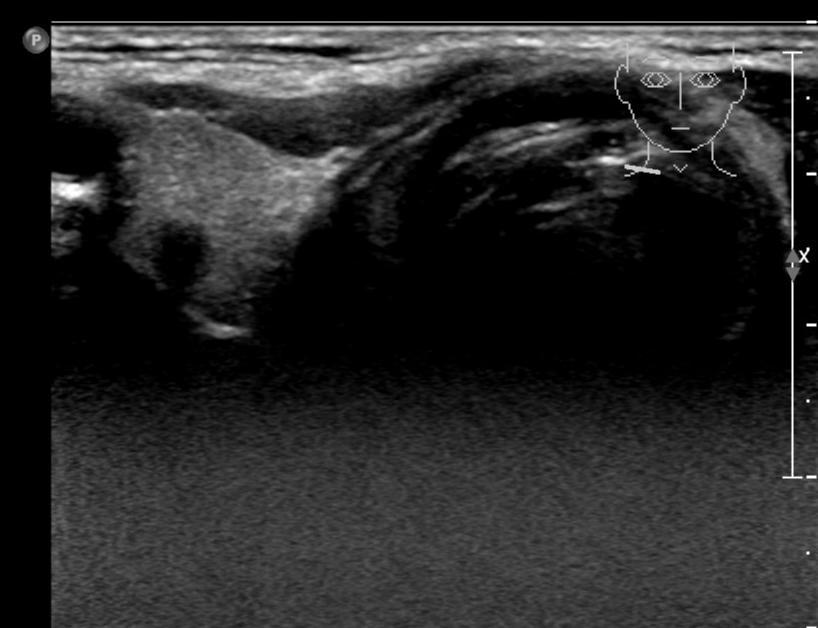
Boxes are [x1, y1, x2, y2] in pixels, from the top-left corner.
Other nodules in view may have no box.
Ultrasound of the thyroid gland, two-dimensional grey-scale view.
There is a thyroid nodule at [141, 208, 228, 296]. Biopsy confirmed a malignant nodule.